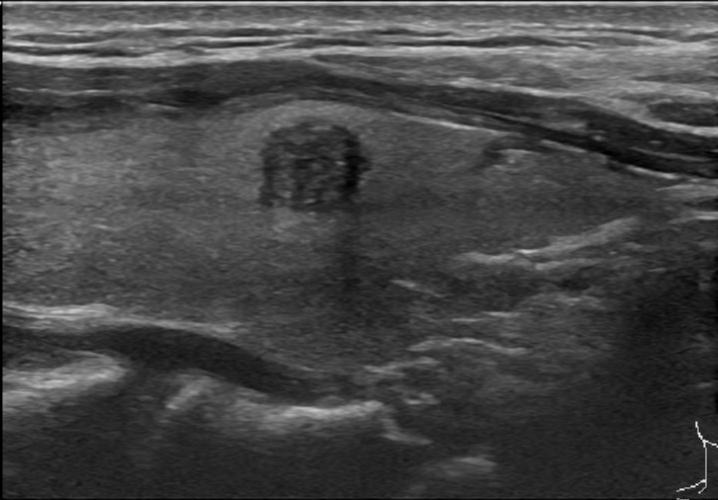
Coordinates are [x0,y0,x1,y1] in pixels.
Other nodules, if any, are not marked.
Ultrasound of the thyroid gland, two-dimensional grey-scale view.
The nodule is at [249,113,372,214]. Biopsy confirmed a malignant nodule.